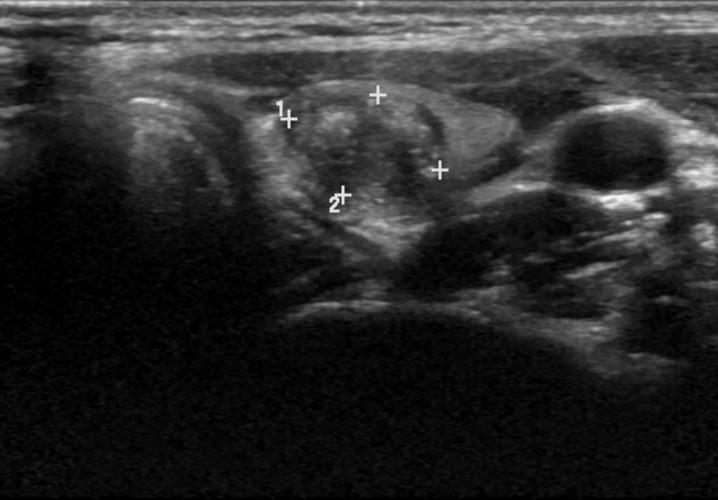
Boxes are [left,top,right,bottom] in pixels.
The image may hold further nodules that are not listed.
Grey-scale thyroid ultrasound image.
Location: [293,100,444,192]
Pathology: benign